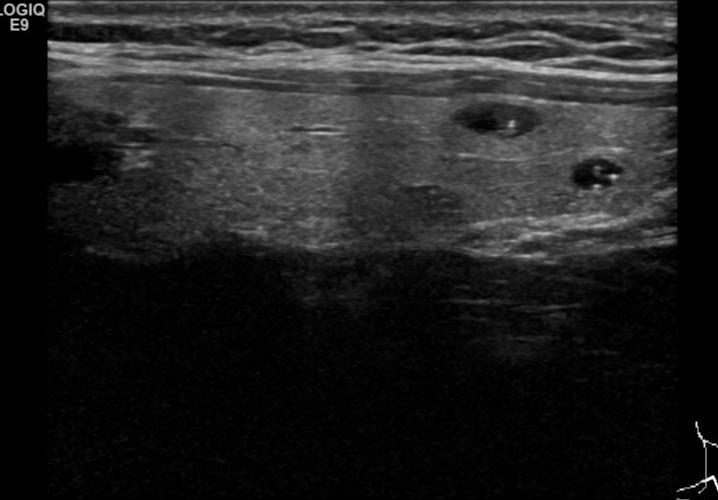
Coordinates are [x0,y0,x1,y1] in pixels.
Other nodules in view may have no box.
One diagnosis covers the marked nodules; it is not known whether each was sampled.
Ultrasound of the thyroid gland, two-dimensional grey-scale view.
Two nodules are marked, from left to right: [442,92,544,143]; [556,153,639,201]. One diagnosis is recorded for this image: benign.